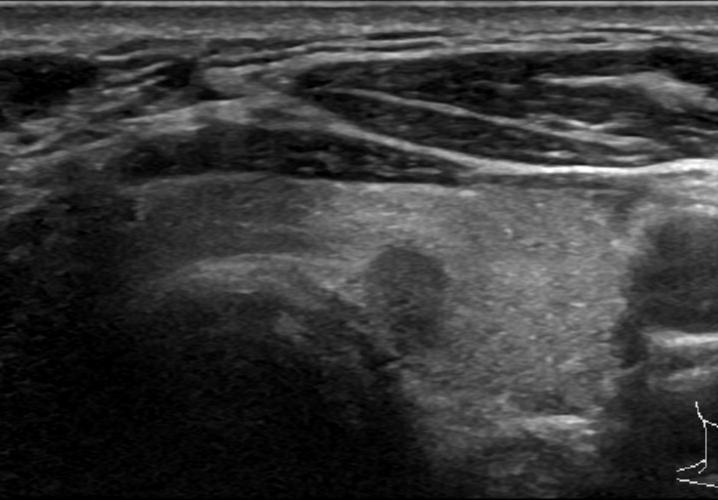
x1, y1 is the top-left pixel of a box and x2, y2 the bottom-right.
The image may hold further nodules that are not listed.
This is a B-mode ultrasound image of the thyroid gland.
The nodule is at (x1=354 y1=236 x2=457 y2=351). Biopsy confirmed a malignant nodule.